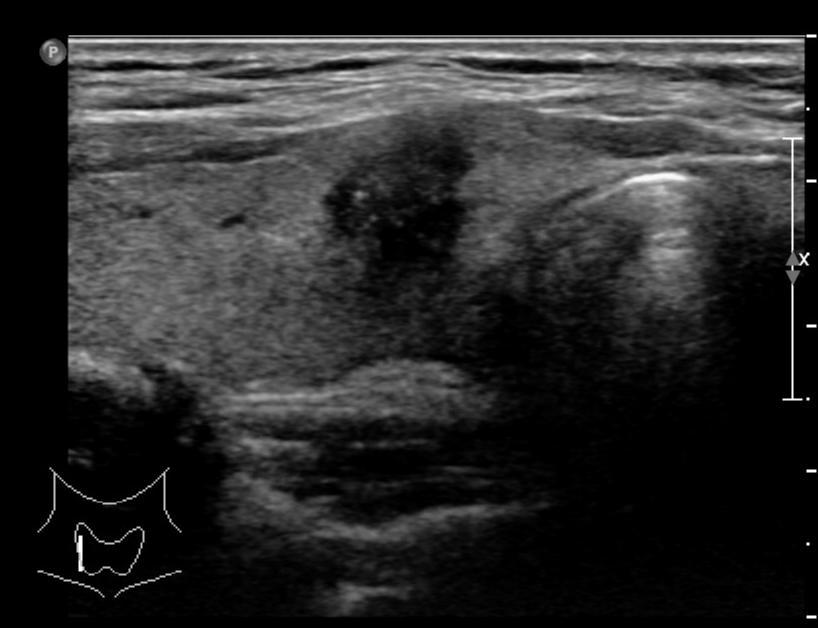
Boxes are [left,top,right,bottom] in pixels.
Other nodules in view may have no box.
Grey-scale thyroid ultrasound image.
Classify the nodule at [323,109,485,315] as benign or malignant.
Biopsy showed a malignant nodule.